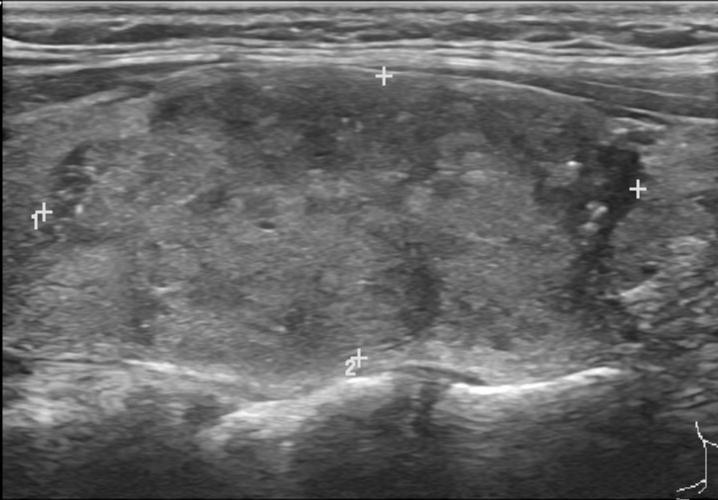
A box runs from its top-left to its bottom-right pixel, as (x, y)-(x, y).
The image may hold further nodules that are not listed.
B-mode ultrasound of the thyroid.
Nodule: (51, 73)-(639, 368)
Biopsy result: malignant